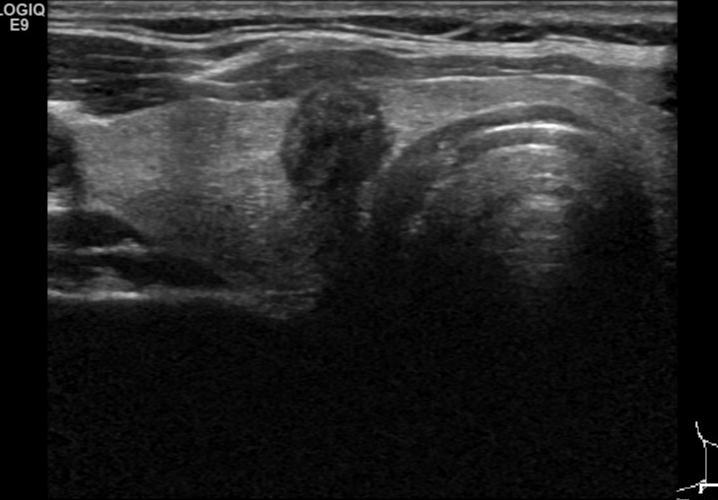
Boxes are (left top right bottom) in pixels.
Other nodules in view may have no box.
Neck ultrasound showing the thyroid, grey scale.
A malignant thyroid nodule, confirmed by biopsy, at (275 72 396 211). Its width is about a sixth of the image's.